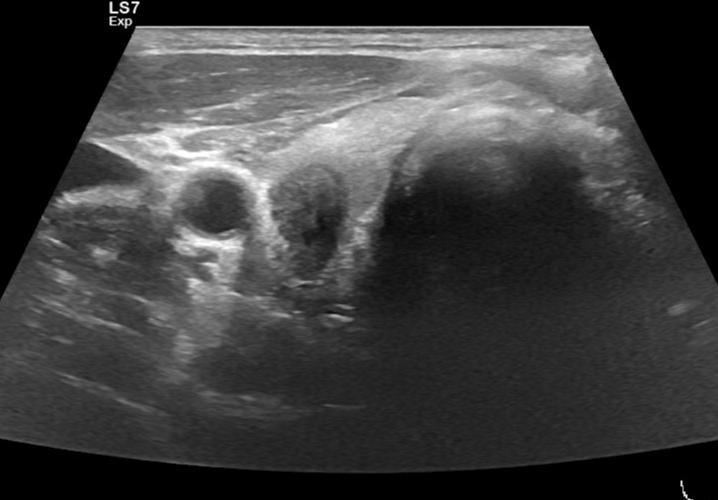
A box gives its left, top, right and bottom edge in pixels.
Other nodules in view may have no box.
B-mode ultrasound of the thyroid.
{"nodules": [{"box": [265, 158, 350, 284]}], "biopsy": "malignant"}